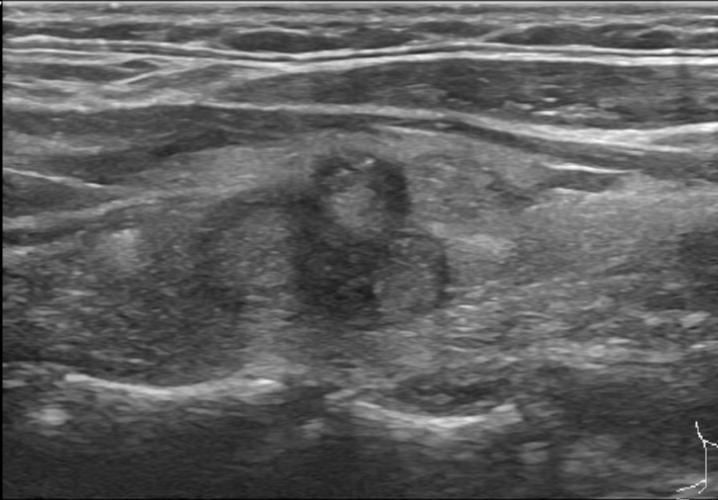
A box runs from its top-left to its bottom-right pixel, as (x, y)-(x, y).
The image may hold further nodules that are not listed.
B-mode thyroid ultrasound.
The nodule is at (195, 142)-(464, 339). Malignant on biopsy.